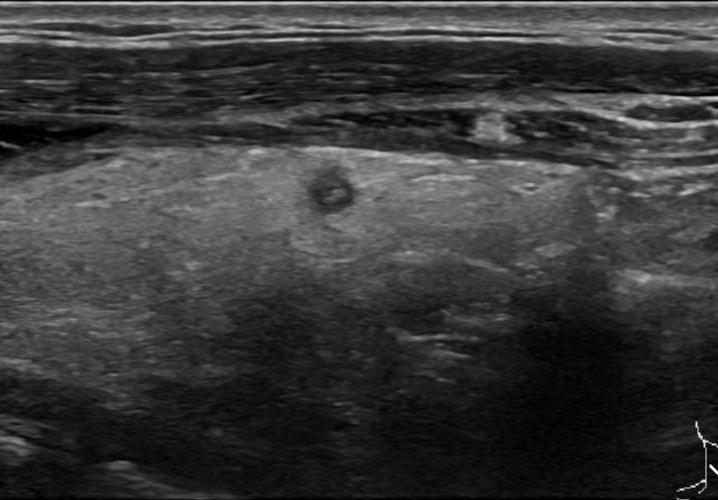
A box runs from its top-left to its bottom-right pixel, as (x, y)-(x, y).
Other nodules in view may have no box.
B-mode thyroid ultrasound.
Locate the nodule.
At (297, 156)-(358, 223).
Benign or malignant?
Malignant on biopsy.